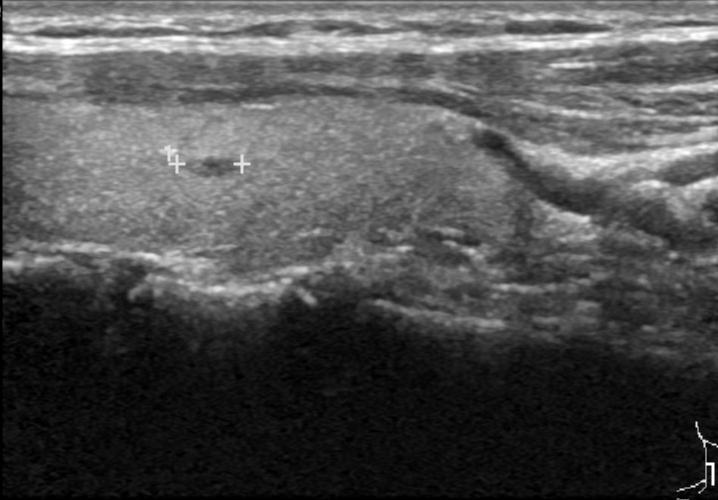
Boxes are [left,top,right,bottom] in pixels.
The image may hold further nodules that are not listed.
Grey-scale thyroid ultrasound image.
Ultrasound: There is a thyroid nodule at [186,147,238,183].
Biopsy: Benign nodule.